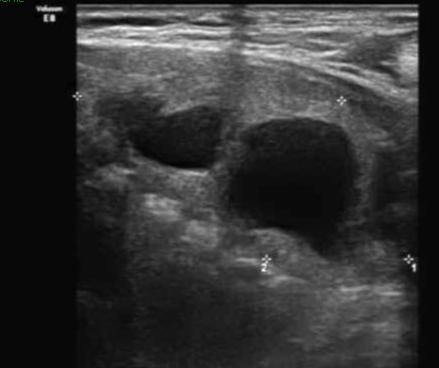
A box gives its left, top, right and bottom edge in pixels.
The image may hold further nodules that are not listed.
Grey-scale thyroid ultrasound image.
Biopsy-proven benign nodule at [101, 54, 406, 266]. Its width is about two thirds of the image's.